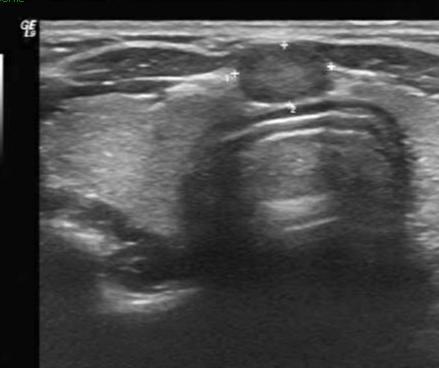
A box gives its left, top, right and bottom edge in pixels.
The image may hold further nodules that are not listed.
B-mode thyroid ultrasound.
Nodule: [231, 36, 340, 110]
Biopsy result: malignant